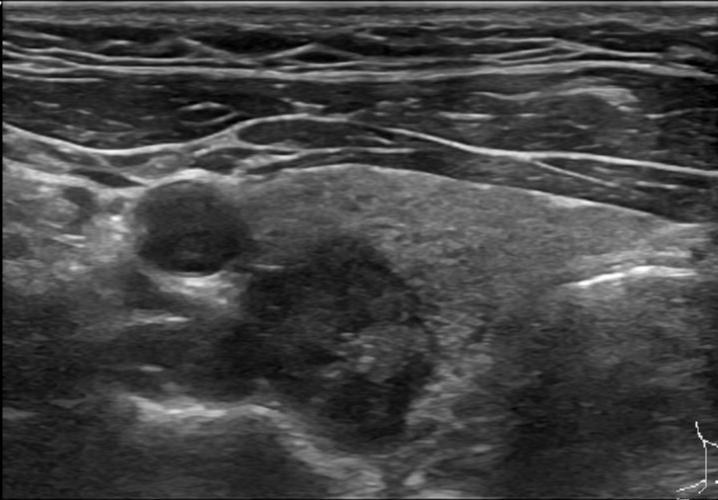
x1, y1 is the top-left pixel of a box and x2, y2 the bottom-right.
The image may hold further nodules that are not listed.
Thyroid sonogram, B-mode.
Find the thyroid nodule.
At (x1=242 y1=231 x2=444 y2=459).
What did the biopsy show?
Malignant.